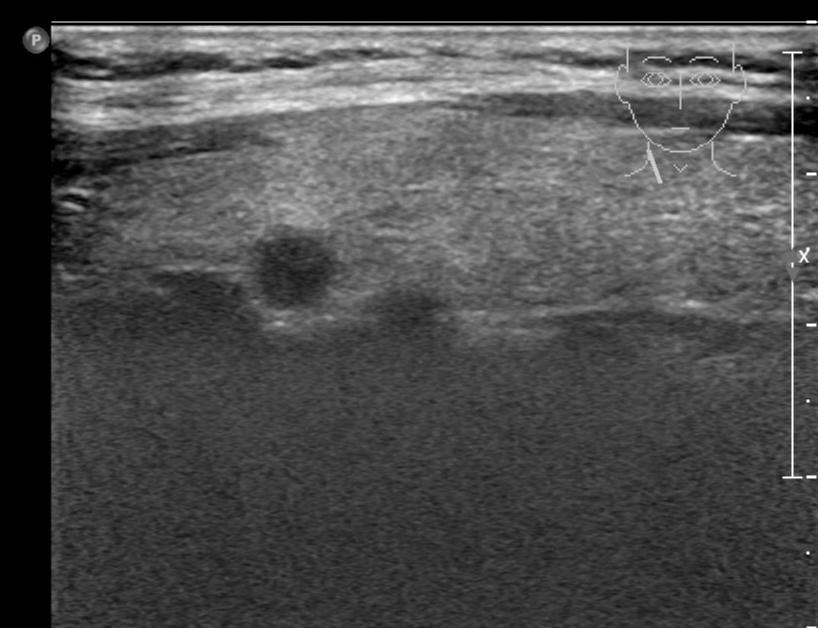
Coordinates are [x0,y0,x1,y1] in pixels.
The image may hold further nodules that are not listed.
Still image from a thyroid ultrasound examination.
{"nodules": [{"box": [249,217,351,323]}], "biopsy": "malignant"}